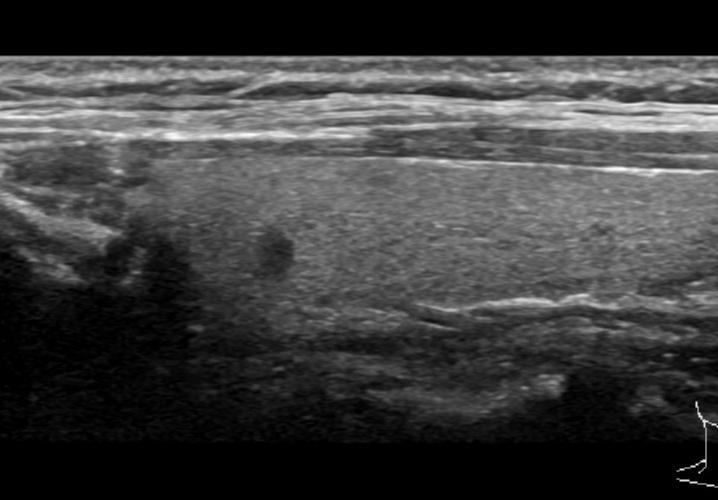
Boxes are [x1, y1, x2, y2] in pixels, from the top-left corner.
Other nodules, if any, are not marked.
Neck ultrasound showing the thyroid, grey scale.
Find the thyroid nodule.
At [250, 216, 302, 291].
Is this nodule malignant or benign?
Biopsy showed a malignant nodule.